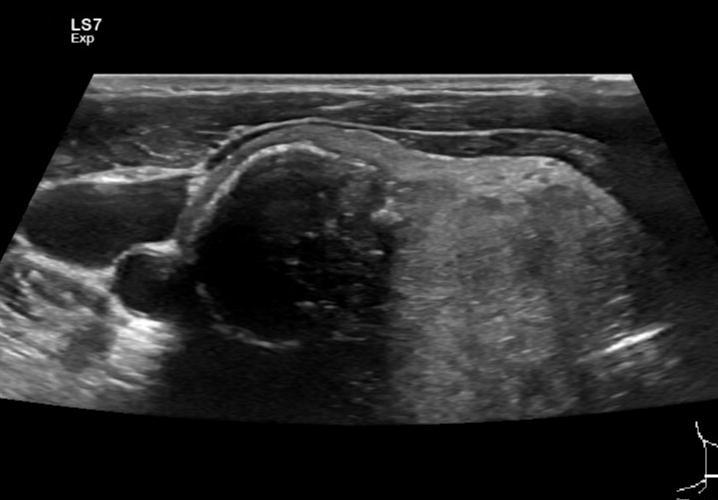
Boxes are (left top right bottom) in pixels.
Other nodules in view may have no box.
B-mode ultrasound of the thyroid.
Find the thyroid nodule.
At (188 140 403 363).
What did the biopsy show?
Biopsy showed a malignant nodule.